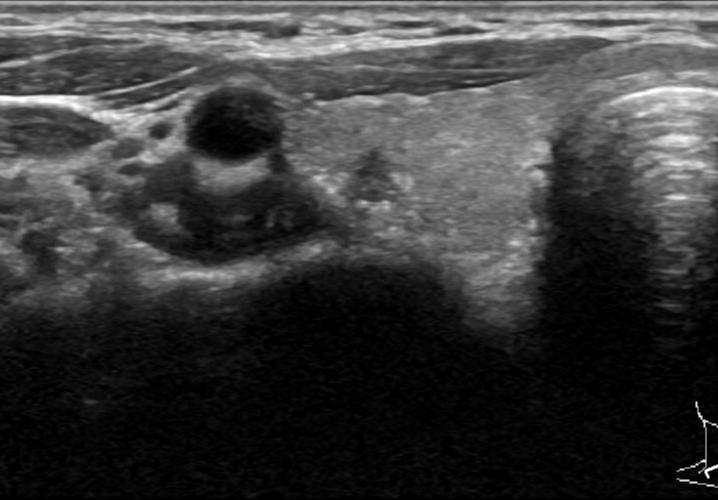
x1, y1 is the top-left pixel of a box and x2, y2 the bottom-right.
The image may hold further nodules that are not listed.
Thyroid sonogram, B-mode.
Ultrasound: A thyroid nodule occupies (x1=327 y1=140 x2=418 y2=220). Its width is about an eighth of the image's.
Biopsy: Malignant nodule.